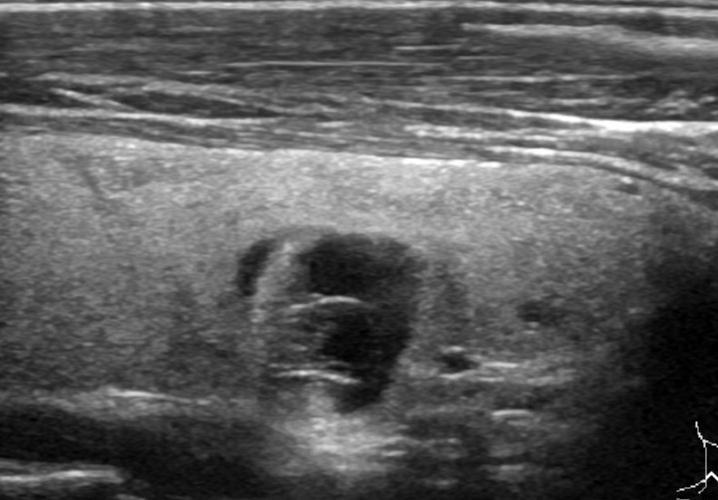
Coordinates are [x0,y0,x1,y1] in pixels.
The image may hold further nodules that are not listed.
B-mode thyroid ultrasound.
Thyroid nodule at [224,220,433,423]. Its width is about a quarter of the image's. Biopsy result: benign.